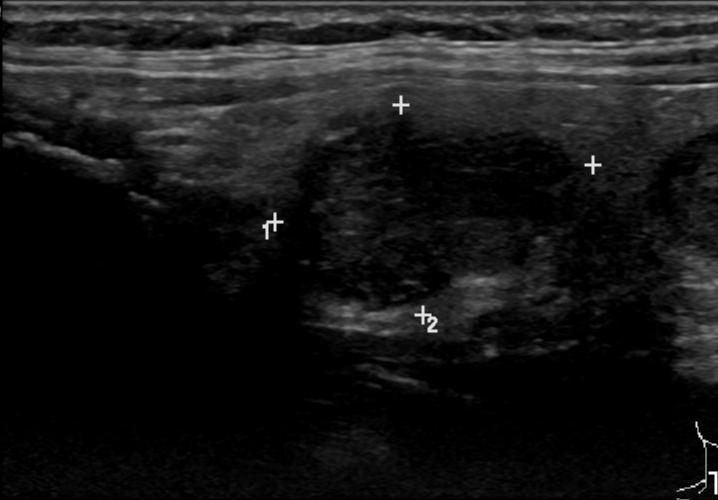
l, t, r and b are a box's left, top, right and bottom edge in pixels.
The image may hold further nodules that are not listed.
Grey-scale thyroid ultrasound image.
Finding: There is a thyroid nodule at (l=288, t=108, r=583, b=299).
Outcome: Malignant nodule.